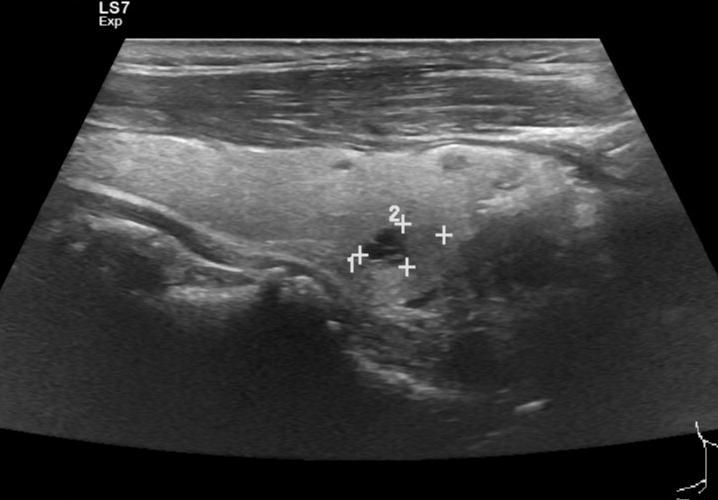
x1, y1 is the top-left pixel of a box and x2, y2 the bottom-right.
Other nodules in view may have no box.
Neck ultrasound showing the thyroid, grey scale.
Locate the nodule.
(x1=368 y1=224 x2=441 y2=264)
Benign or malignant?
Benign.